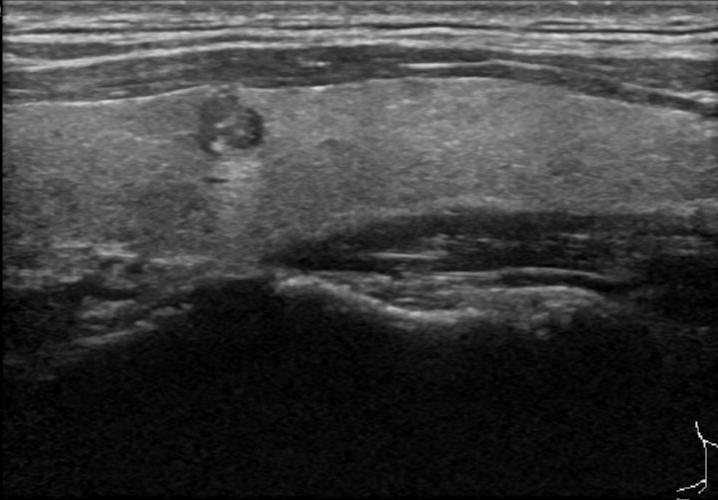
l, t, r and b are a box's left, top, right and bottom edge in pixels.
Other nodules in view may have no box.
Grey-scale thyroid ultrasound image.
A thyroid nodule is seen at (l=187, t=86, r=280, b=166). Biopsy showed it to be malignant.